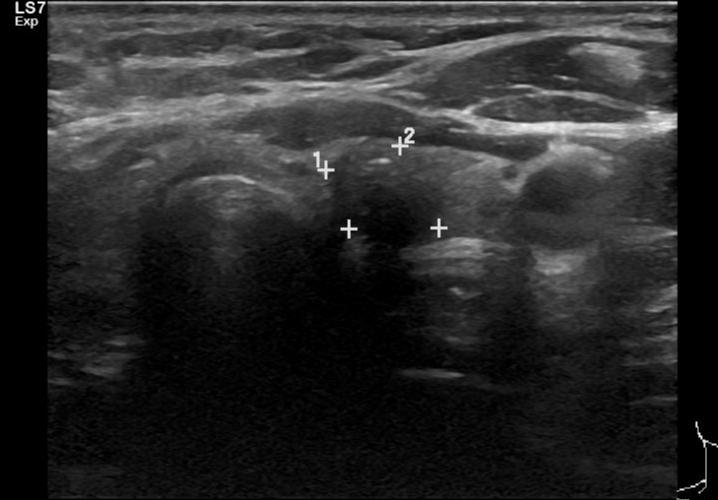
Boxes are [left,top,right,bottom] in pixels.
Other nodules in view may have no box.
B-mode ultrasound of the thyroid.
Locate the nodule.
[330,142,437,226]
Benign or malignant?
It was malignant on biopsy.